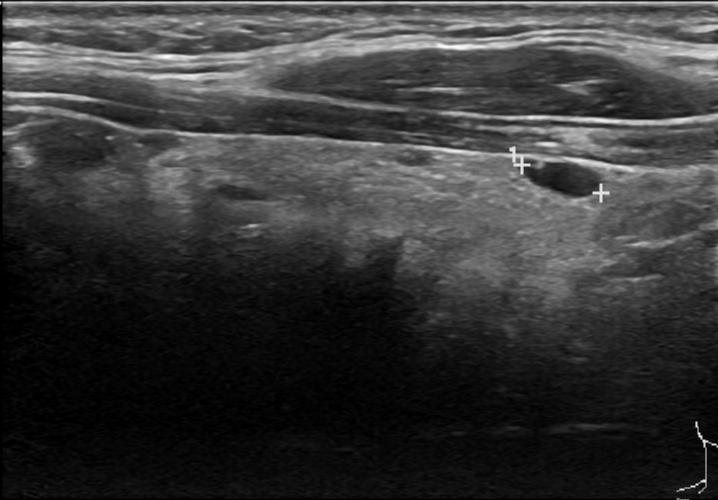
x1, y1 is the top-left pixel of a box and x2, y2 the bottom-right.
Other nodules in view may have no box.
Still image from a thyroid ultrasound examination.
Benign nodule (biopsy-confirmed): (x1=520 y1=149 x2=599 y2=202).